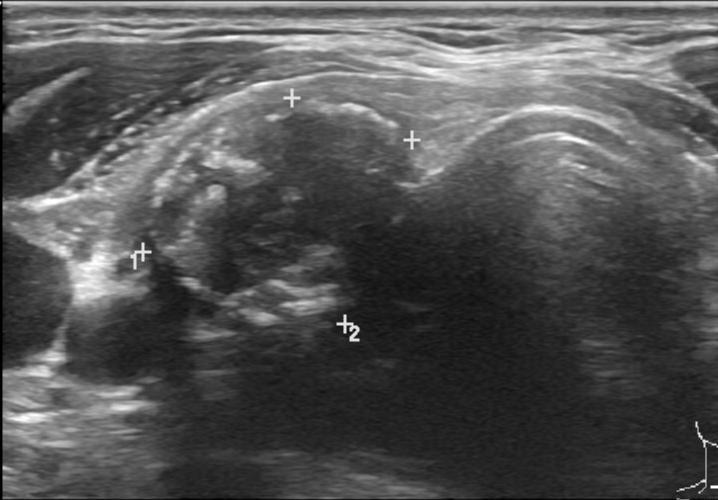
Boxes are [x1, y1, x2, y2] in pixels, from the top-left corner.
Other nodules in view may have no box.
B-mode ultrasound of the thyroid.
A malignant thyroid nodule, confirmed by biopsy, at [127, 89, 425, 351].